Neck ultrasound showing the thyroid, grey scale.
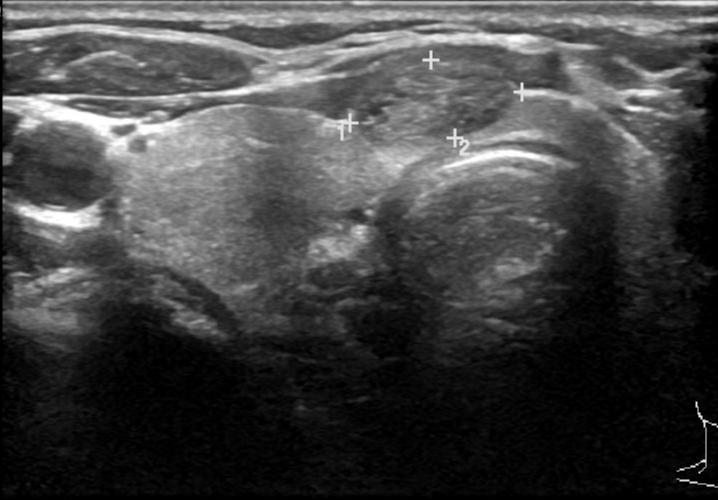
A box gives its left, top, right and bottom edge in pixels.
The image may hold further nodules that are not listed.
A benign thyroid nodule, confirmed by biopsy, at [351, 60, 514, 136].